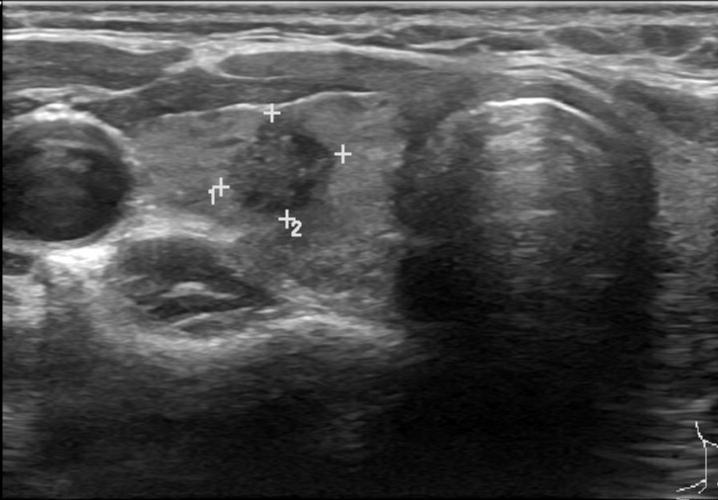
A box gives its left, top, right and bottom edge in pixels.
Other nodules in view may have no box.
Neck ultrasound showing the thyroid, grey scale.
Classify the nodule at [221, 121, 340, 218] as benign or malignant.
Malignant on biopsy.